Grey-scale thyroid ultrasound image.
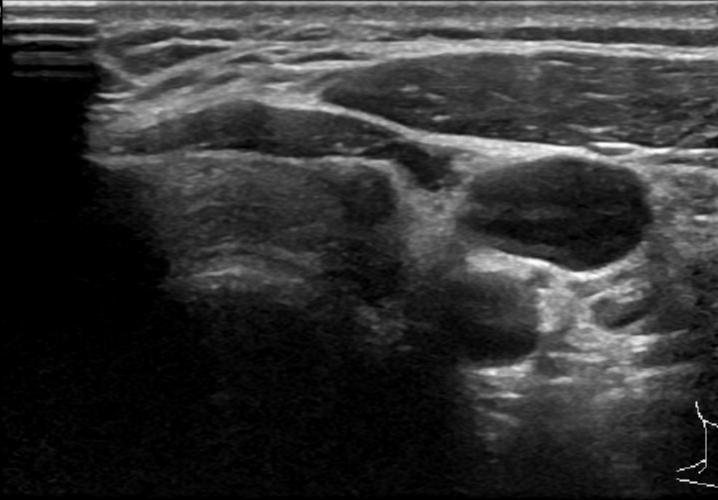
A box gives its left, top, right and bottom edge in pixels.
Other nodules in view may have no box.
Biopsy-proven malignant nodule at [331, 153, 404, 236]. Its width is about a tenth of the image's.